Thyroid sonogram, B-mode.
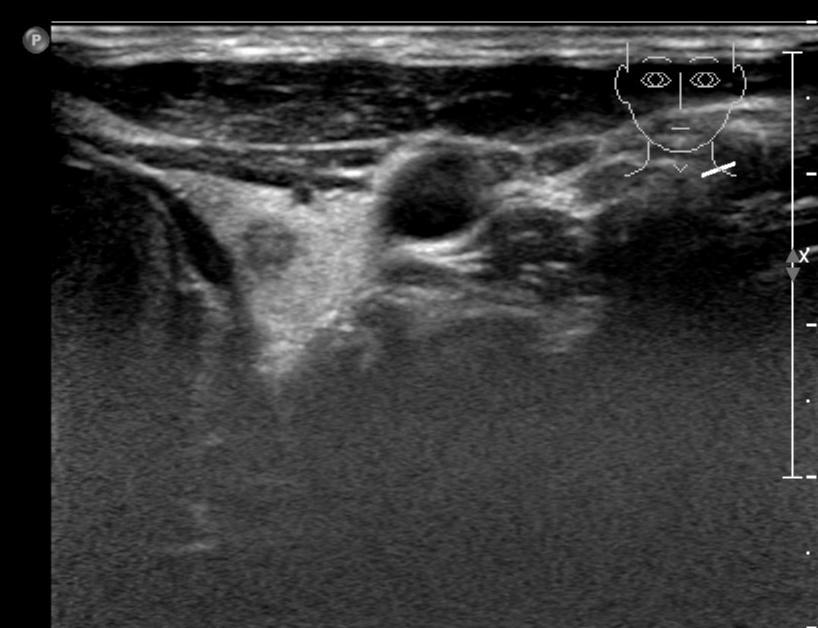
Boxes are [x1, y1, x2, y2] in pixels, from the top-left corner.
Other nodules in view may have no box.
A nodule lies at [239, 206, 309, 289]. Biopsy confirmed a malignant nodule.